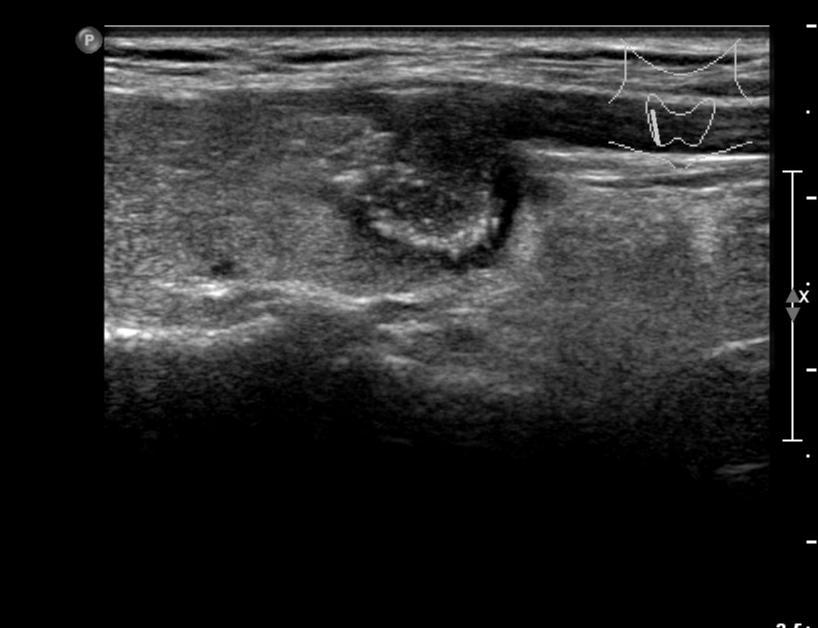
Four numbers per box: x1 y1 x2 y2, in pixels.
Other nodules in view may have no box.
Still image from a thyroid ultrasound examination.
At (345 89 543 282) there is a thyroid nodule that proved malignant on biopsy.